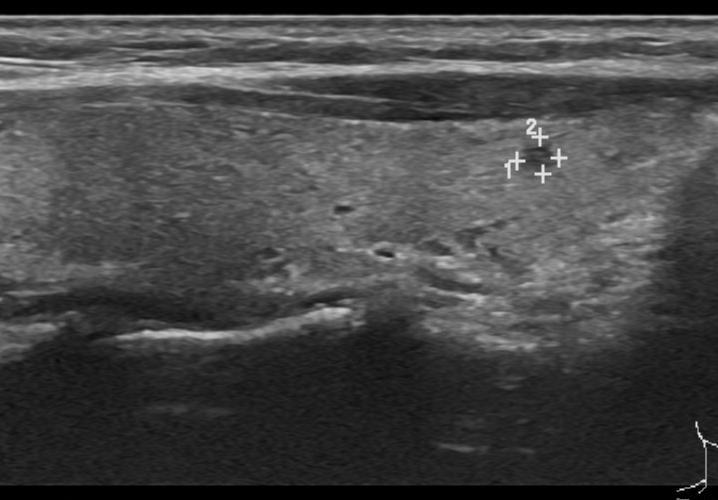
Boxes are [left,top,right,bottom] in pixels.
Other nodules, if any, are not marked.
Still image from a thyroid ultrasound examination.
The nodule is at [518,143,554,168]. Biopsy confirmed a benign nodule.